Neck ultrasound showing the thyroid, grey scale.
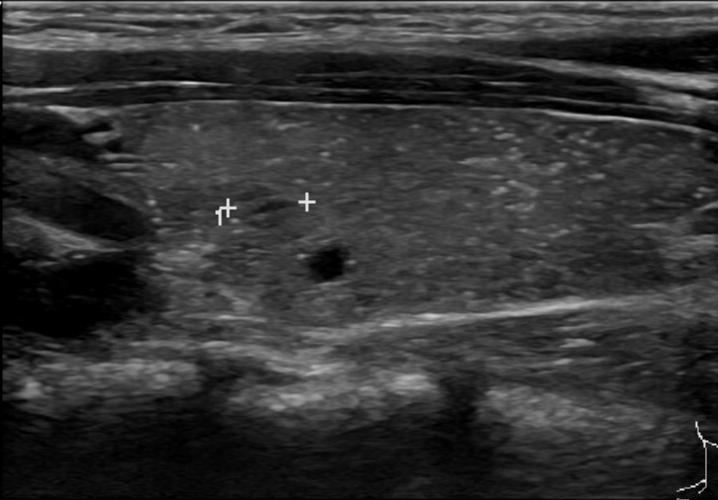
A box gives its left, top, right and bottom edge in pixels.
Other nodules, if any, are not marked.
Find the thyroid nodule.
[229, 186, 295, 232]
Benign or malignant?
It was benign on biopsy.